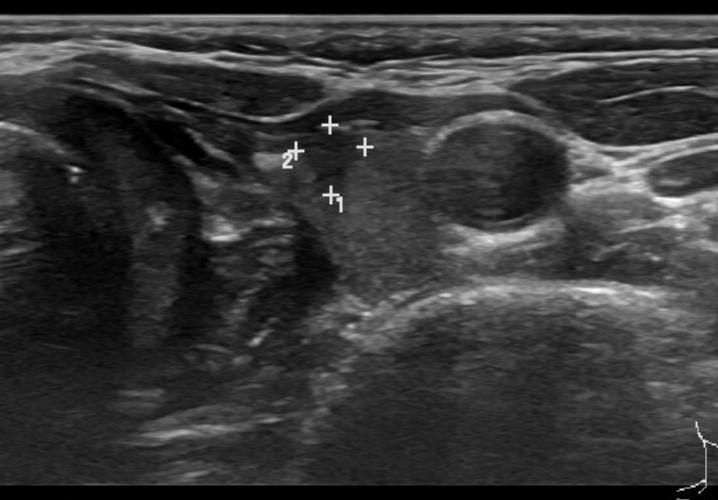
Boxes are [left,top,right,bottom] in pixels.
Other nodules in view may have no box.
Still image from a thyroid ultrasound examination.
Biopsy-proven malignant nodule at [305,131,358,186].